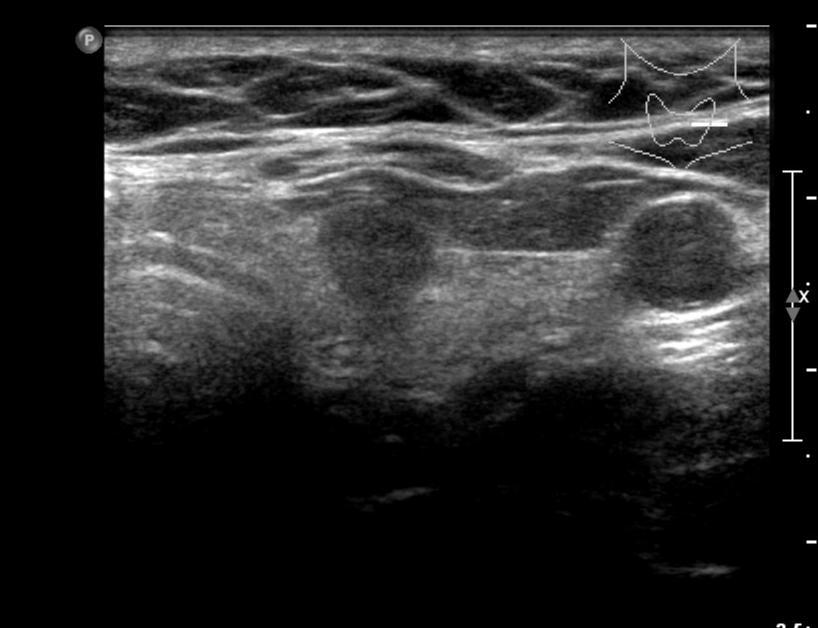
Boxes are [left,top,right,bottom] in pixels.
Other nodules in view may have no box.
Ultrasound of the thyroid gland, two-dimensional grey-scale view.
Location: [309,191,436,328]
Pathology: malignant